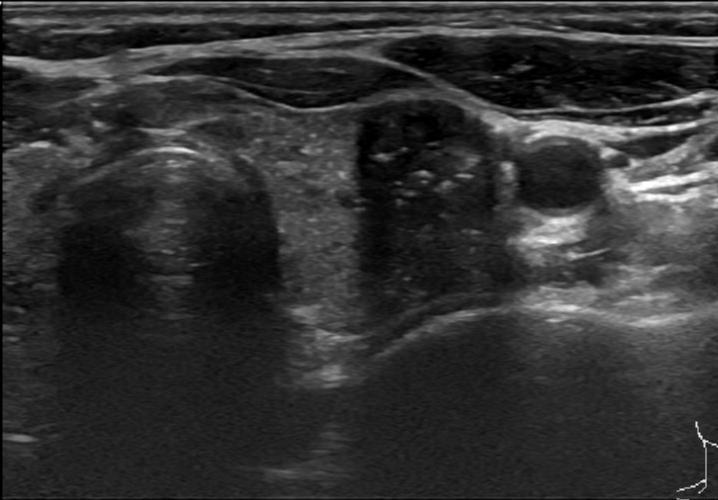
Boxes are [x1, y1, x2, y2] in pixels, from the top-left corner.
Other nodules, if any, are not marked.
Still image from a thyroid ultrasound examination.
Nodule: [337, 89, 514, 238]
Biopsy result: malignant